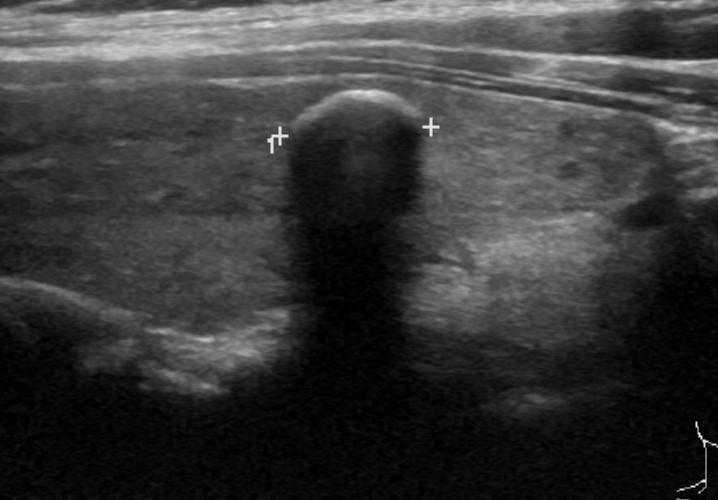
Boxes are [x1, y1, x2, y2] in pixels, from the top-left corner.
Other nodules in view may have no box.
Grey-scale thyroid ultrasound image.
A nodule lies at [285, 84, 425, 162]. It was benign on biopsy.